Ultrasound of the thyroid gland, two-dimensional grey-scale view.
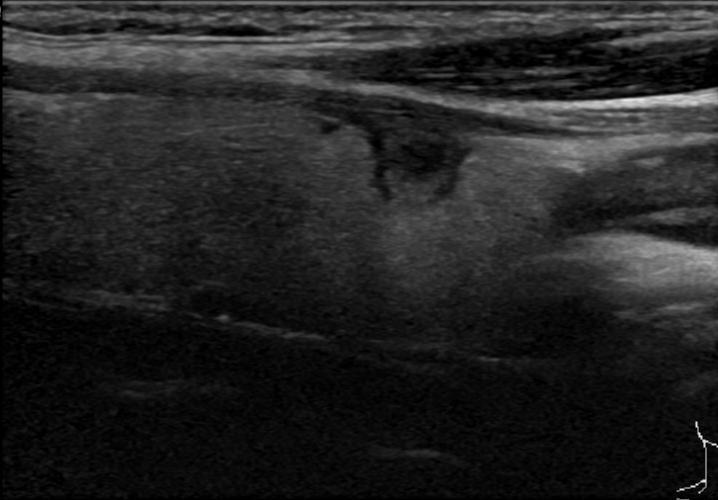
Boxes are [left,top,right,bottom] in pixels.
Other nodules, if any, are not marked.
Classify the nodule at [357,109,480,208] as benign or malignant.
Malignant.